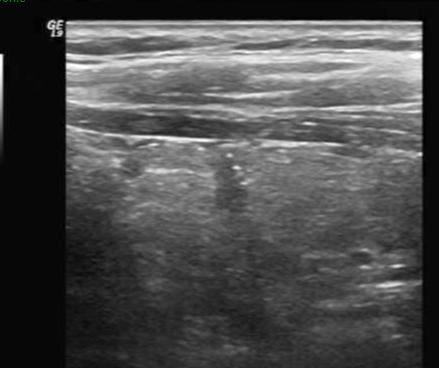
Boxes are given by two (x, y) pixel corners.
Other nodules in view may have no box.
Grey-scale thyroid ultrasound image.
A malignant thyroid nodule, confirmed by biopsy, at (209, 155)-(249, 212).